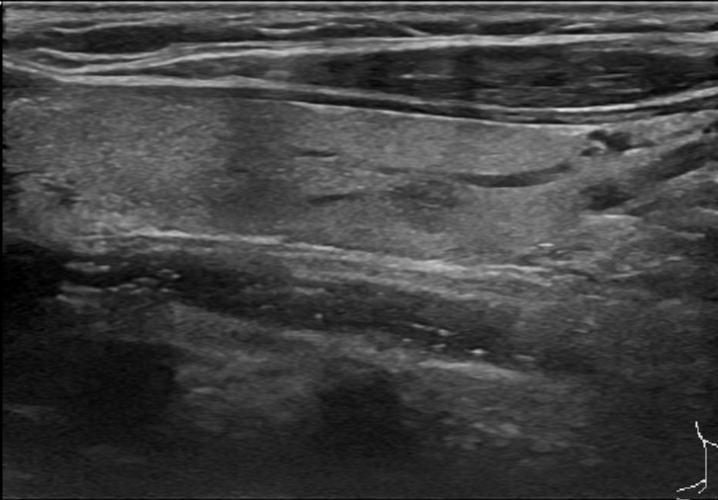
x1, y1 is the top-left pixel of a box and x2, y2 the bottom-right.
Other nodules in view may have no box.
B-mode ultrasound of the thyroid.
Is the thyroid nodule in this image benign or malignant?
Biopsy showed a benign nodule.
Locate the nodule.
(x1=373 y1=167 x2=482 y2=243)